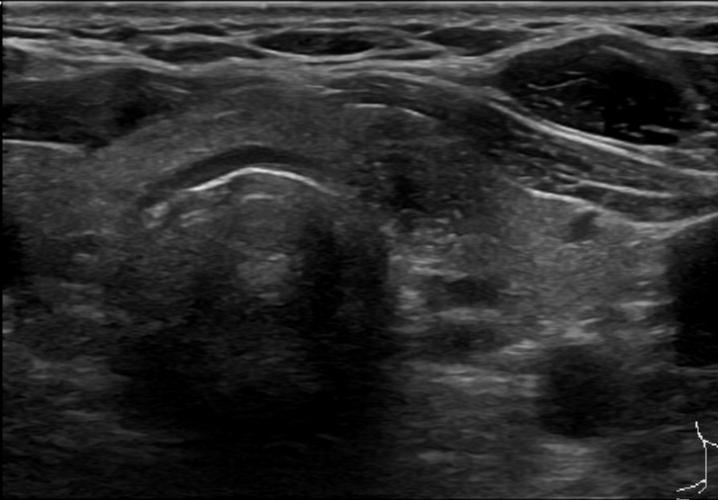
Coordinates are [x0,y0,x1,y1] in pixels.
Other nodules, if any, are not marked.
Thyroid sonogram, B-mode.
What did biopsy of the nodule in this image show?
Malignant on biopsy.
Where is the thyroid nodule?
At [342,103,507,254].